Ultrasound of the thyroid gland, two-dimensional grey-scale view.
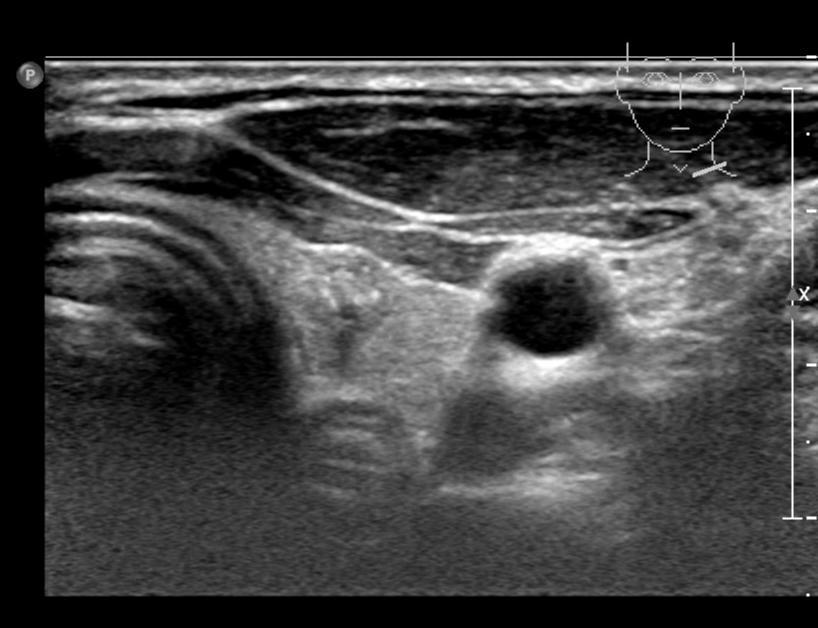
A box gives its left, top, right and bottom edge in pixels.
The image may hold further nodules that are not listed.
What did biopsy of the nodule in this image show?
Malignant on biopsy.
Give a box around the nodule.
[289, 252, 399, 342]